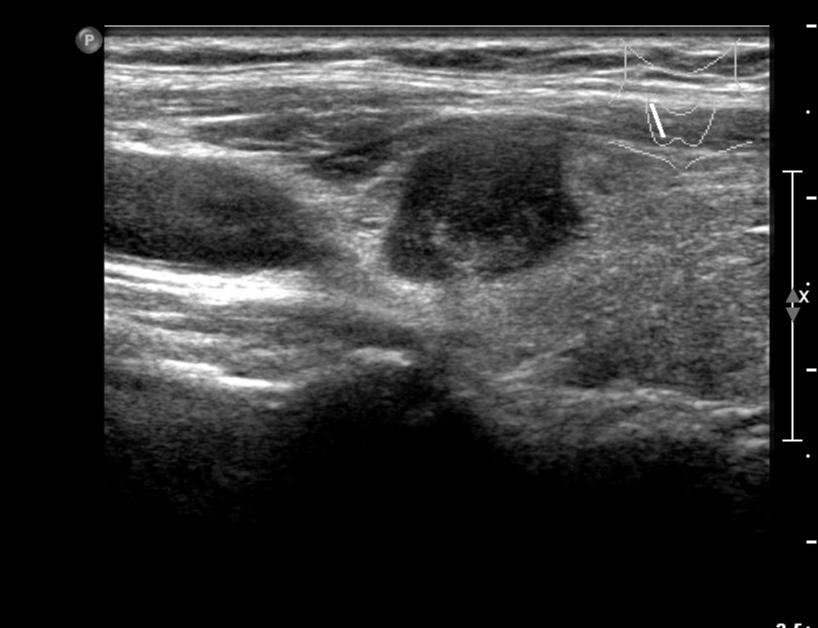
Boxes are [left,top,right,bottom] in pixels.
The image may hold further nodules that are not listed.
B-mode ultrasound of the thyroid.
Nodule: [363,115,593,298]
Biopsy result: malignant